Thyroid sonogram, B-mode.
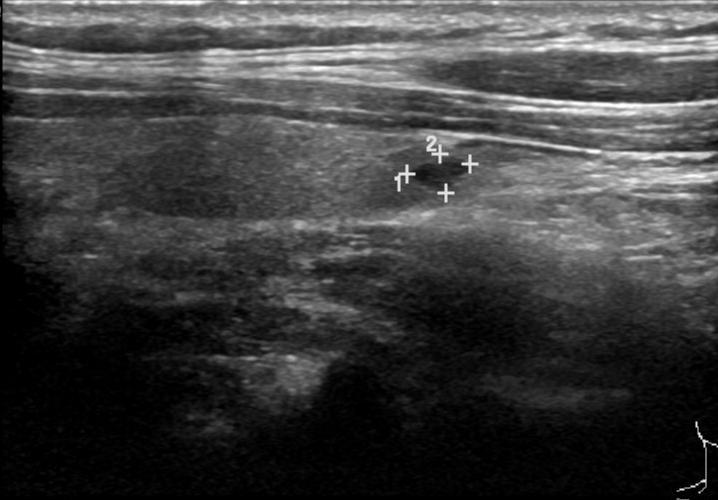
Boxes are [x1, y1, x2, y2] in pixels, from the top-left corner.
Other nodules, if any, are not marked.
FINDINGS
A nodule lies at [410, 153, 474, 193]. It spans less than a tenth of the image width.
BIOPSY
Benign.